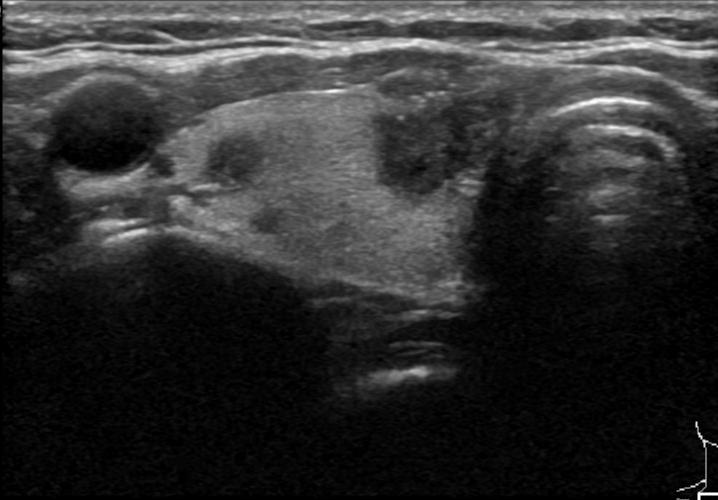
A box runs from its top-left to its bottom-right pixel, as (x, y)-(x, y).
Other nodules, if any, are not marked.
Neck ultrasound showing the thyroid, grey scale.
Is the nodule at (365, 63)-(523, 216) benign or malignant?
Malignant on biopsy.